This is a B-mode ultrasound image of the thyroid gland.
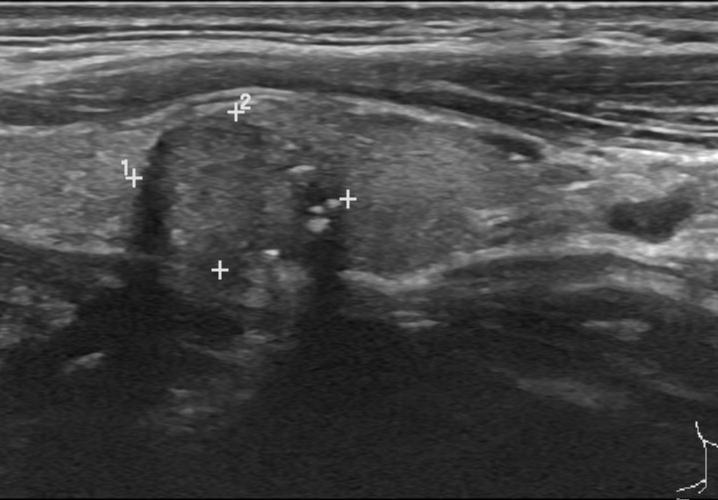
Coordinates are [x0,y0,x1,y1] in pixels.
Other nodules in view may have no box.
{"nodules": [{"box": [139,115,346,270]}], "biopsy": "malignant"}